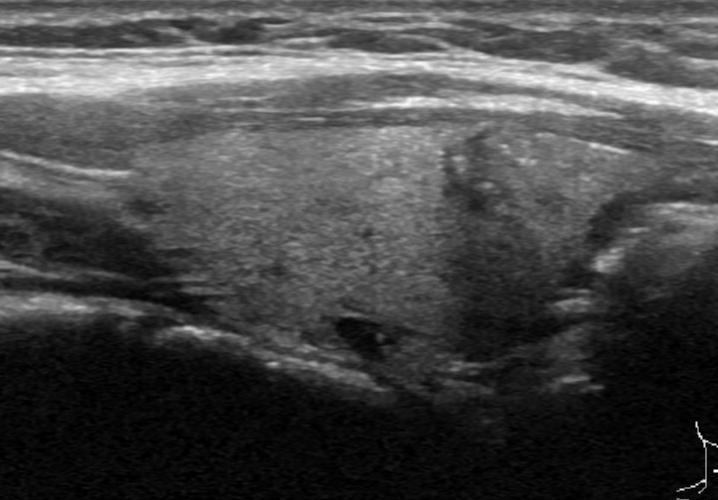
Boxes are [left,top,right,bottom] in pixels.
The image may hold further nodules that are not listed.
B-mode thyroid ultrasound.
FINDINGS
A thyroid nodule occupies [436,117,530,226].
BIOPSY
Malignant.